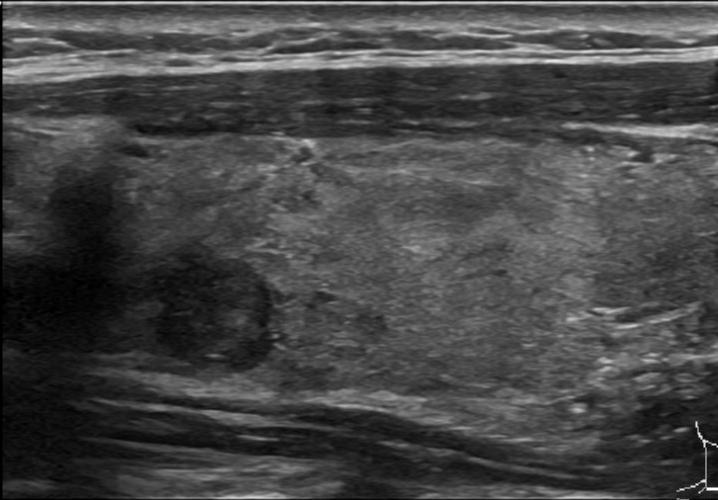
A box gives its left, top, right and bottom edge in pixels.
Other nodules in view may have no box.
Ultrasound of the thyroid gland, two-dimensional grey-scale view.
Findings: The nodule is at [133, 217, 284, 379].
Pathology: Malignant nodule.